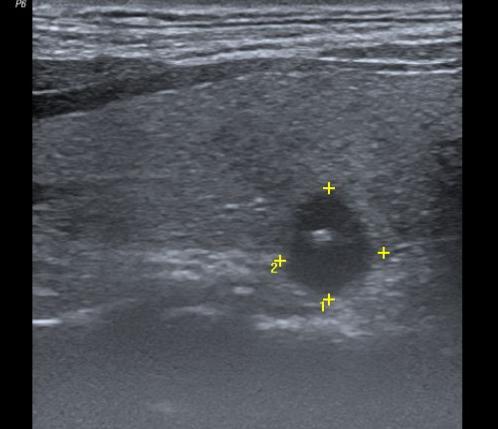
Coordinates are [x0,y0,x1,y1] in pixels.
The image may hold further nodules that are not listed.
This is a B-mode ultrasound image of the thyroid gland.
Ultrasound: A nodule lies at [282,186,373,292]. Its width is about a sixth of the image's.
Biopsy: Malignant nodule.